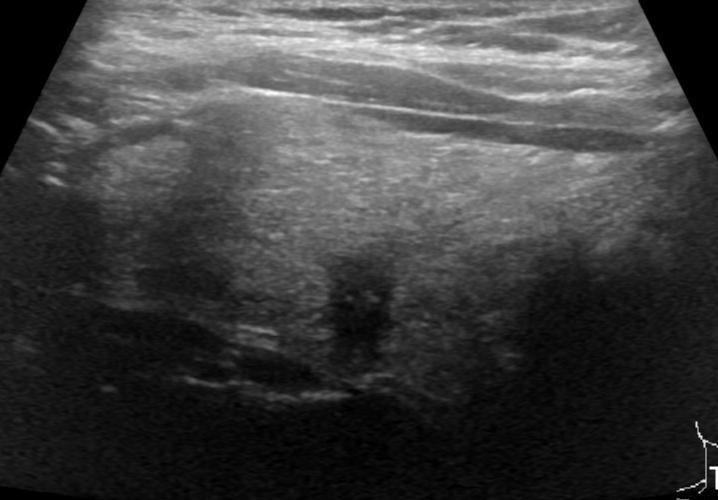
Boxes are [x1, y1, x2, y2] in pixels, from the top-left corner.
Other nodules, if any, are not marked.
B-mode ultrasound of the thyroid.
The nodule is at [325, 247, 412, 375]. It spans about an eighth of the image width. Biopsy showed it to be malignant.